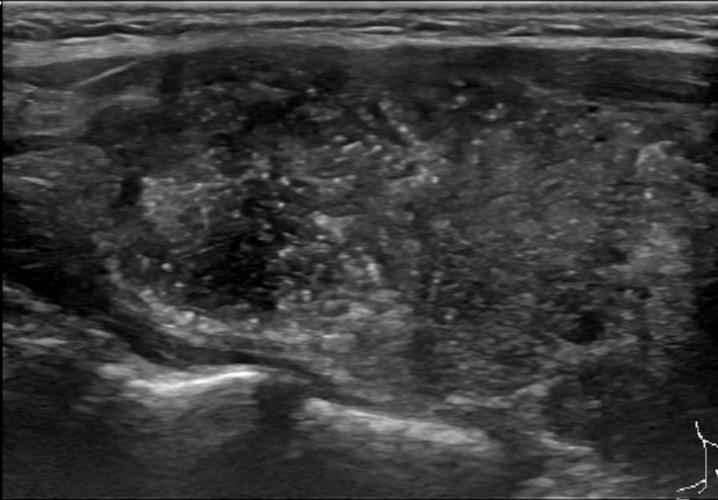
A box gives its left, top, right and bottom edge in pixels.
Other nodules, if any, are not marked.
This is a B-mode ultrasound image of the thyroid gland.
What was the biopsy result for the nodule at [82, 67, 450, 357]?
Biopsy showed a malignant nodule.